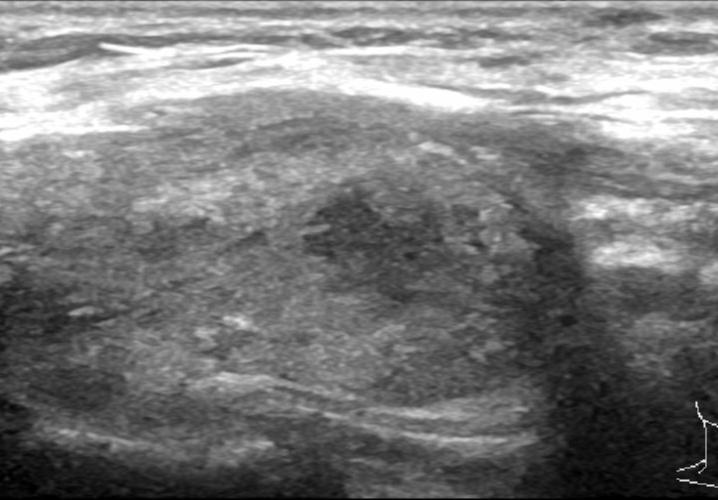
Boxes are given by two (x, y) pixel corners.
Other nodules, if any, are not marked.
Still image from a thyroid ultrasound examination.
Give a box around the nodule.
At (292, 173)-(461, 301).
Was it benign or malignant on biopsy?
Malignant.